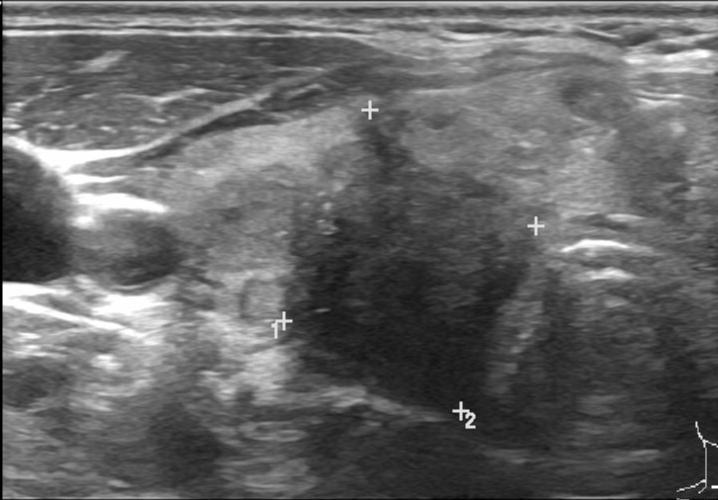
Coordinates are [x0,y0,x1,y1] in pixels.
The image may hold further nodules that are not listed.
B-mode ultrasound of the thyroid.
Finding: Thyroid nodule at [283,130,532,412].
Outcome: Malignant.